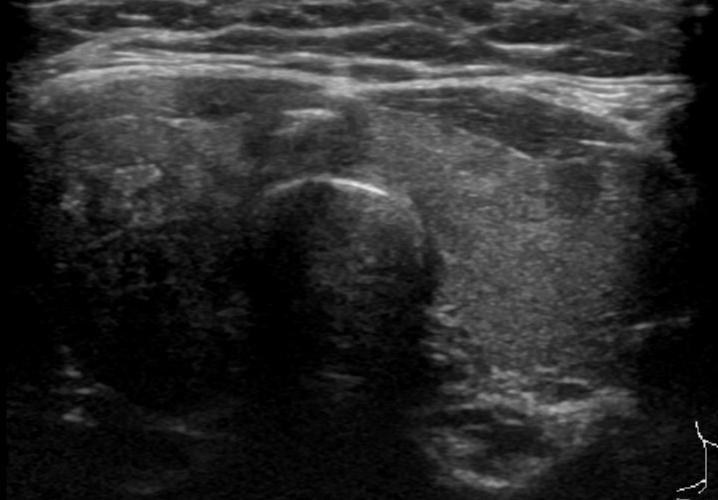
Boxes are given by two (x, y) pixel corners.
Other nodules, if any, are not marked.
B-mode ultrasound of the thyroid.
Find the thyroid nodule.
(232, 91)-(385, 174)
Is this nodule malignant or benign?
Malignant on biopsy.